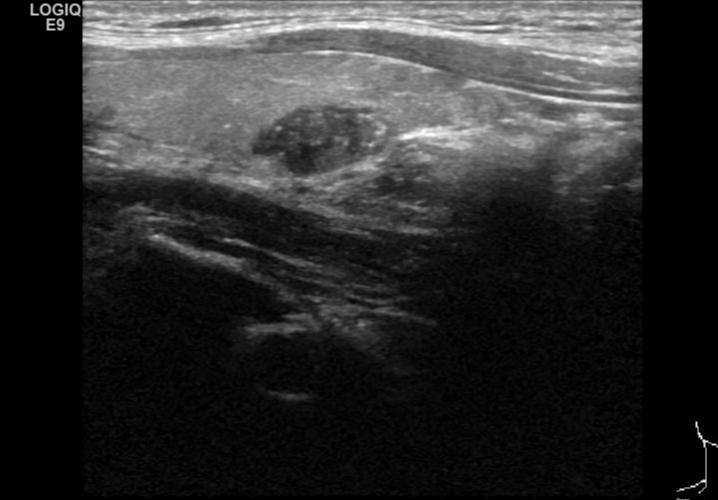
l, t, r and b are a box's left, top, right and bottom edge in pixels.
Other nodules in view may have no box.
B-mode thyroid ultrasound.
Nodule: (l=244, t=95, r=398, b=183)
Biopsy result: malignant